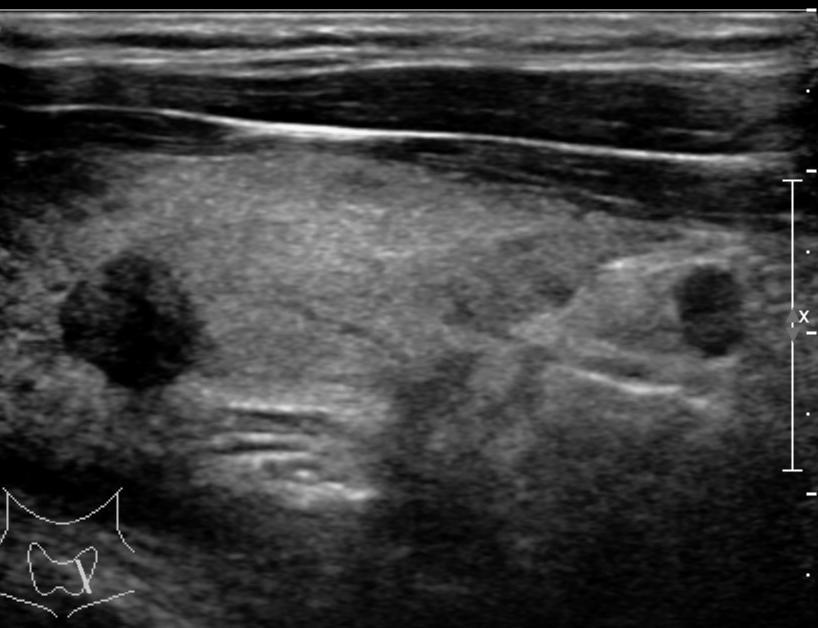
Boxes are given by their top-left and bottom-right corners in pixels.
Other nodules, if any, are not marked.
Still image from a thyroid ultrasound examination.
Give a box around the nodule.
The nodule is at (49,241) to (205,409).
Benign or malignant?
Malignant.